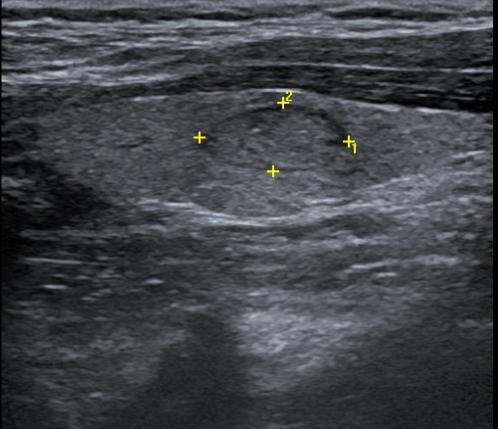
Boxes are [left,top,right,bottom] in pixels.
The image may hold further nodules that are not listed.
B-mode ultrasound of the thyroid.
Finding: Thyroid nodule at [200,104,344,164].
Outcome: Benign.